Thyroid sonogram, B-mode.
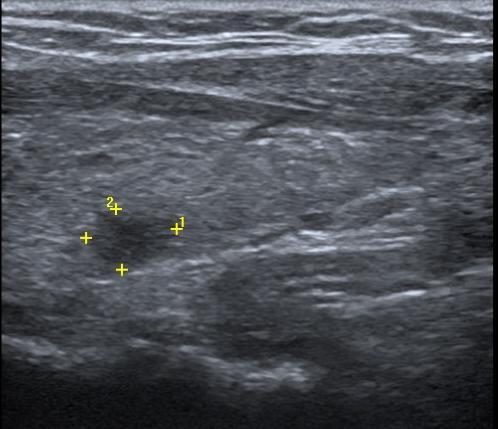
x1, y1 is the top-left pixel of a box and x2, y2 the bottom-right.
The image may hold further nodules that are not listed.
Finding: Thyroid nodule at (x1=89 y1=213 x2=175 y2=268).
Outcome: Malignant nodule.